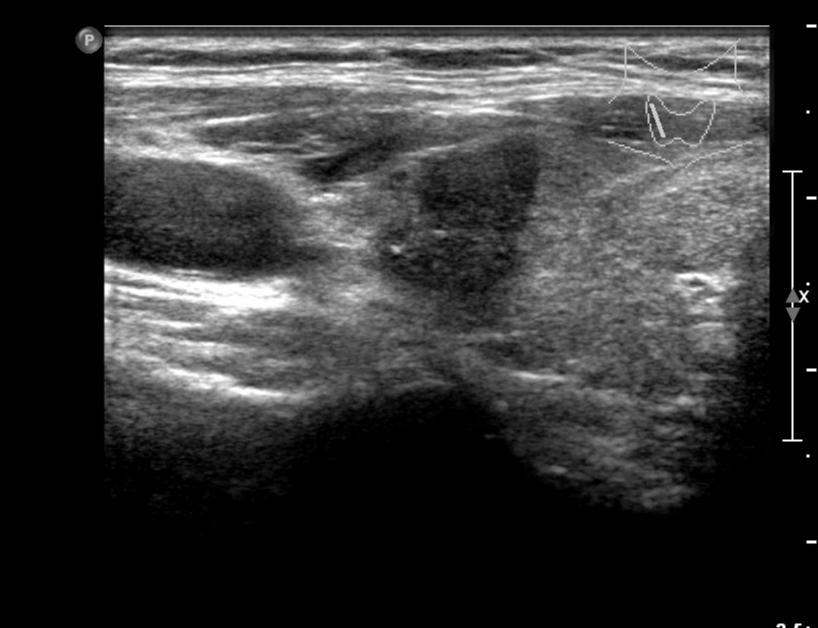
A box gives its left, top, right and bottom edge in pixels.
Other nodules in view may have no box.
Thyroid sonogram, B-mode.
{"nodules": [{"box": [372, 117, 551, 305]}], "biopsy": "malignant"}